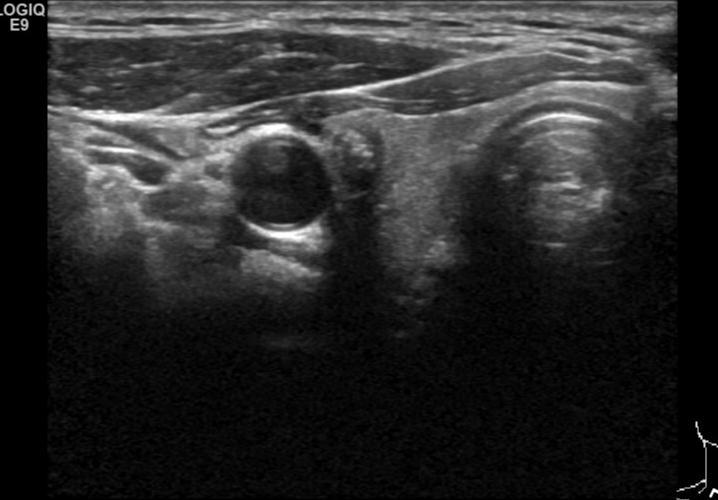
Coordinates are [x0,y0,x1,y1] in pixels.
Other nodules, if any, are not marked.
Still image from a thyroid ultrasound examination.
{"nodules": [{"box": [325,115,390,201]}], "biopsy": "malignant"}